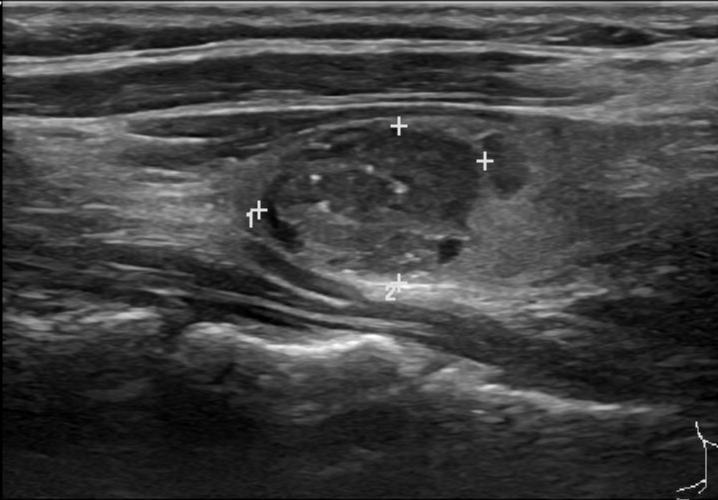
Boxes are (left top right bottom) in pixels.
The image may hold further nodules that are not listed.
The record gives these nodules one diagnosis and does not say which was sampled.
Grey-scale thyroid ultrasound image.
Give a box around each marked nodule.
(264 128 486 284); (476 124 538 198) (left to right).
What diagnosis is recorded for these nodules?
One diagnosis is recorded for this image: malignant.